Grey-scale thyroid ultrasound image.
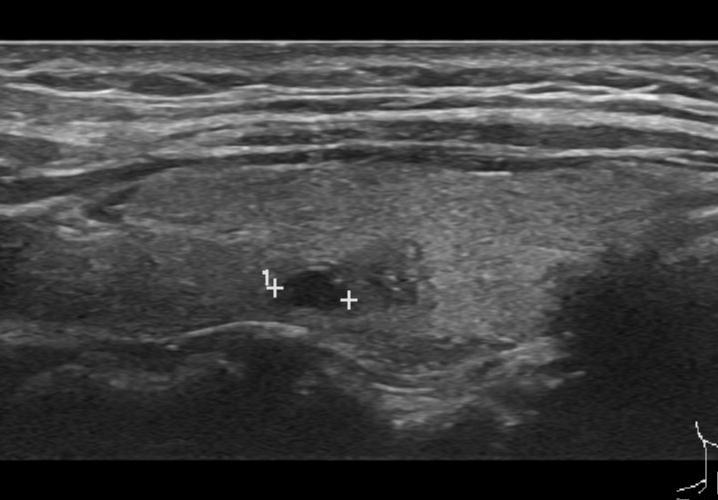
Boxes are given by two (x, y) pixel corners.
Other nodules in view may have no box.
Location: (275, 264)-(337, 311)
Pathology: malignant